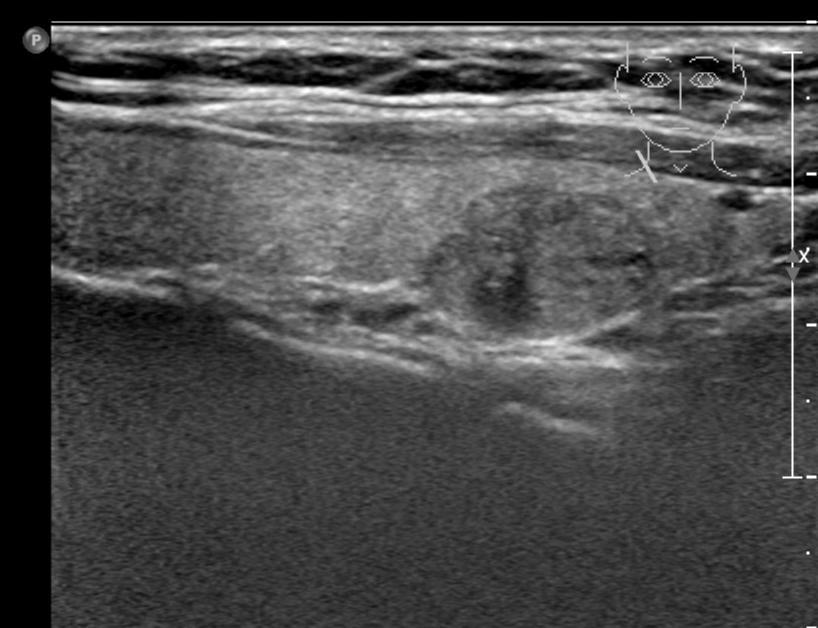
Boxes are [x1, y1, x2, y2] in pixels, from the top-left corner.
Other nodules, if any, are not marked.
Ultrasound of the thyroid gland, two-dimensional grey-scale view.
Pathology: benign
Location: [421, 176, 663, 345]